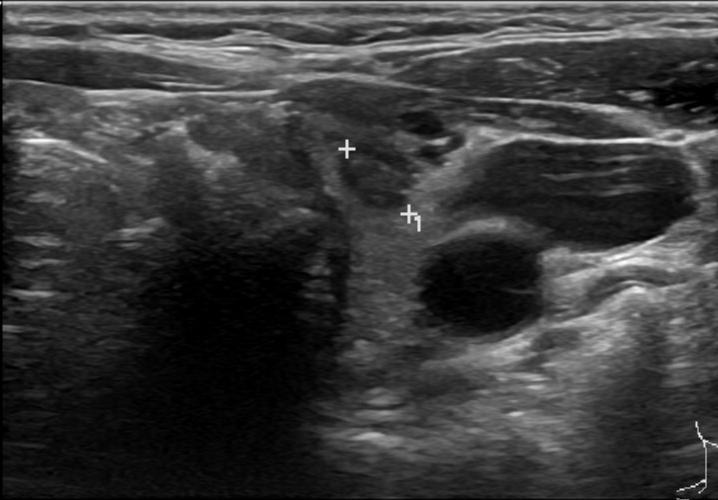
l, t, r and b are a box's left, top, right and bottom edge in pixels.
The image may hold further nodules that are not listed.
Neck ultrasound showing the thyroid, grey scale.
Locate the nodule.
The nodule is at (l=334, t=142, r=420, b=220).
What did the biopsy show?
Malignant on biopsy.